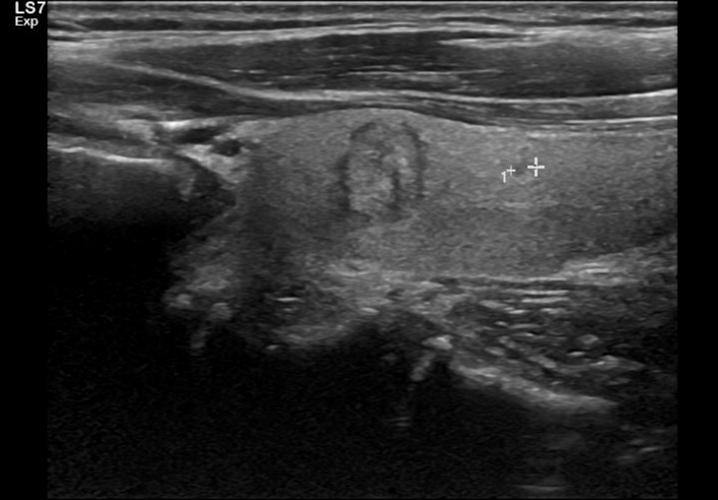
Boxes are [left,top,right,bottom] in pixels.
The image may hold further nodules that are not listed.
Ultrasound of the thyroid gland, two-dimensional grey-scale view.
Findings: A thyroid nodule is seen at [332,111,432,230].
Pathology: Malignant.